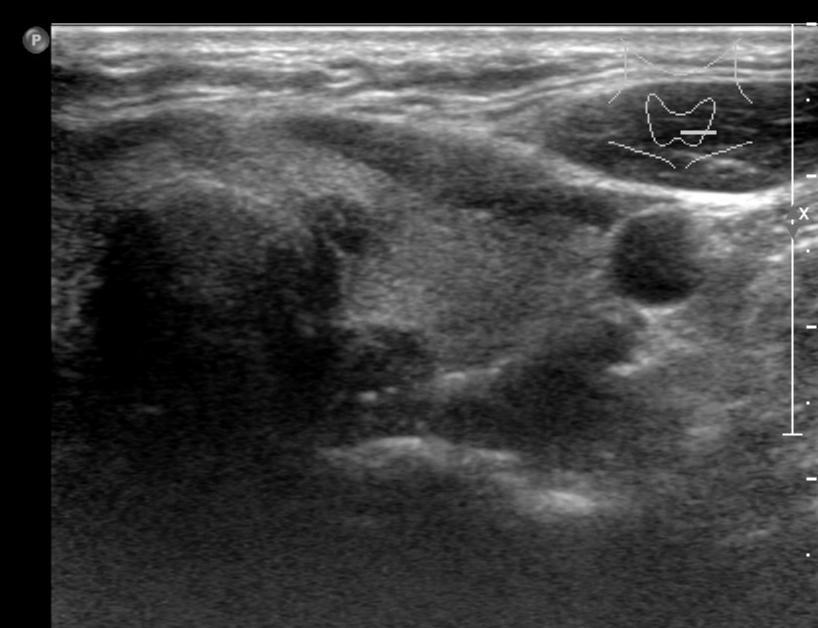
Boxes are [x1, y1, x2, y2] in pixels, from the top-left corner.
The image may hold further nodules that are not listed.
This is a B-mode ultrasound image of the thyroid gland.
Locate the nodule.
At [294, 183, 380, 258].
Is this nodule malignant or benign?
Malignant on biopsy.